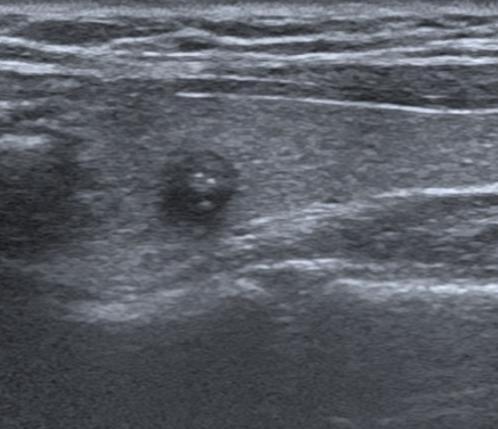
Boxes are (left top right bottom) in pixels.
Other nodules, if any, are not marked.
B-mode ultrasound of the thyroid.
A thyroid nodule occupies (157 143 245 227). It spans about a sixth of the image width. Biopsy confirmed a malignant nodule.